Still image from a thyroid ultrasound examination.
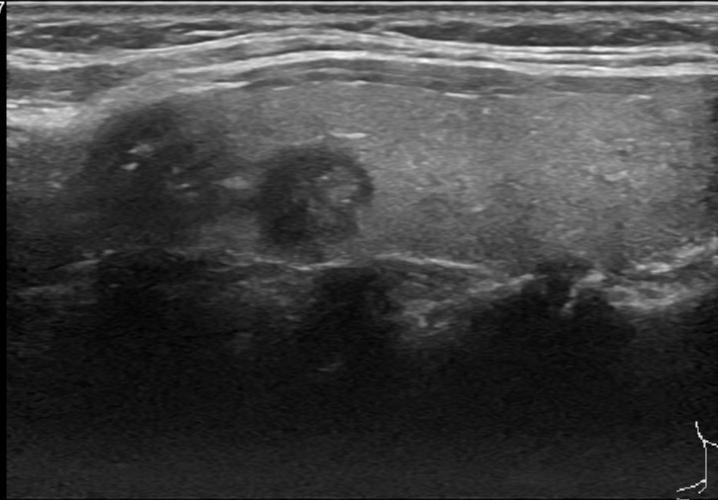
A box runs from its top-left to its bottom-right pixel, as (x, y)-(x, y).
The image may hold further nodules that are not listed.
Finding: A thyroid nodule occupies (247, 132)-(385, 266).
Outcome: Malignant nodule.